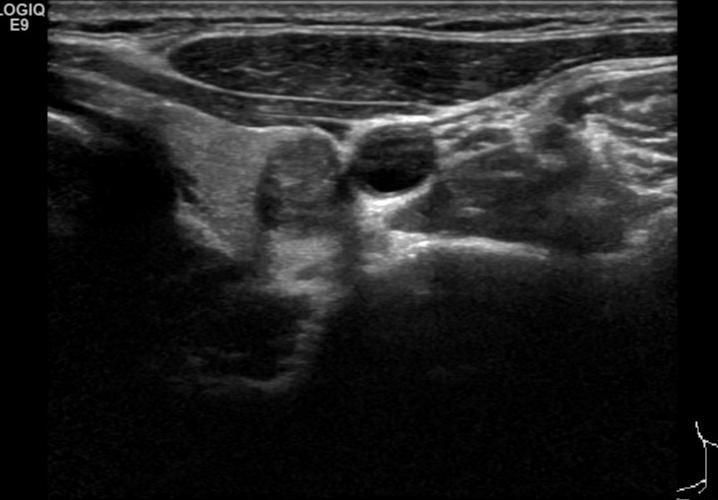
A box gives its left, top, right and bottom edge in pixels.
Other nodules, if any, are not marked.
This is a B-mode ultrasound image of the thyroid gland.
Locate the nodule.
At [245, 127, 348, 234].
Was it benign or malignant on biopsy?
Malignant.